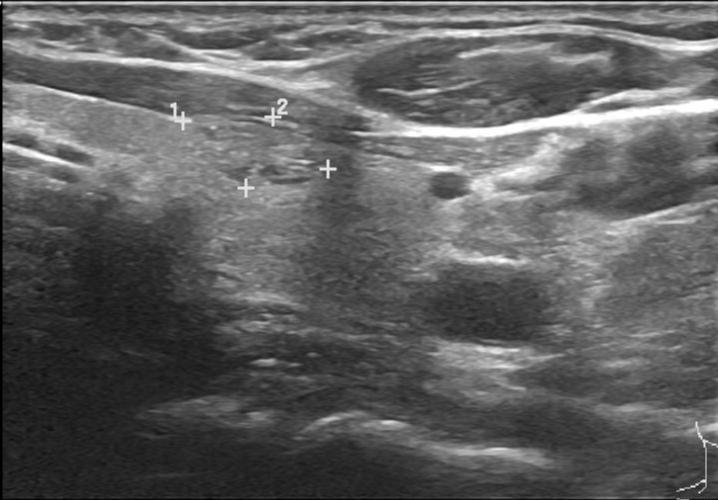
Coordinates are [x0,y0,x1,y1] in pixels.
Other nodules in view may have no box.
Still image from a thyroid ultrasound examination.
{"nodules": [{"box": [195,119,325,188]}], "biopsy": "benign"}